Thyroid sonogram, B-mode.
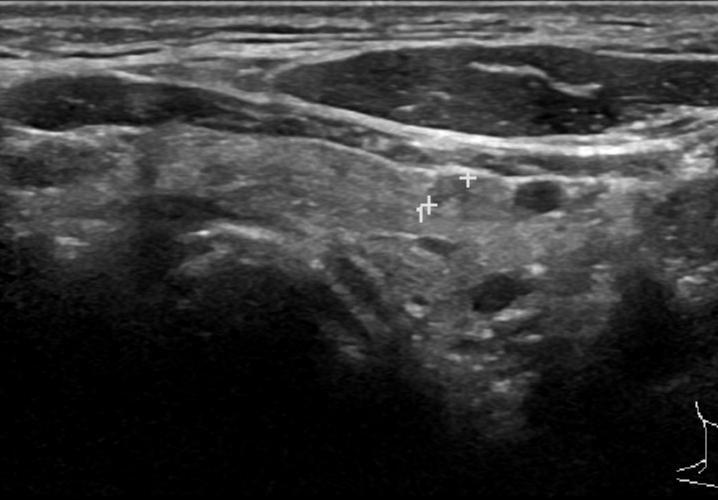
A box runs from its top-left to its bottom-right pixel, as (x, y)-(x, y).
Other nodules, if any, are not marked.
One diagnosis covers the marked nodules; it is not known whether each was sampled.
Finding: Two nodules, left to right, at (426, 168)-(466, 206); (510, 175)-(569, 212).
Outcome: Benign, recorded for the image as a whole.